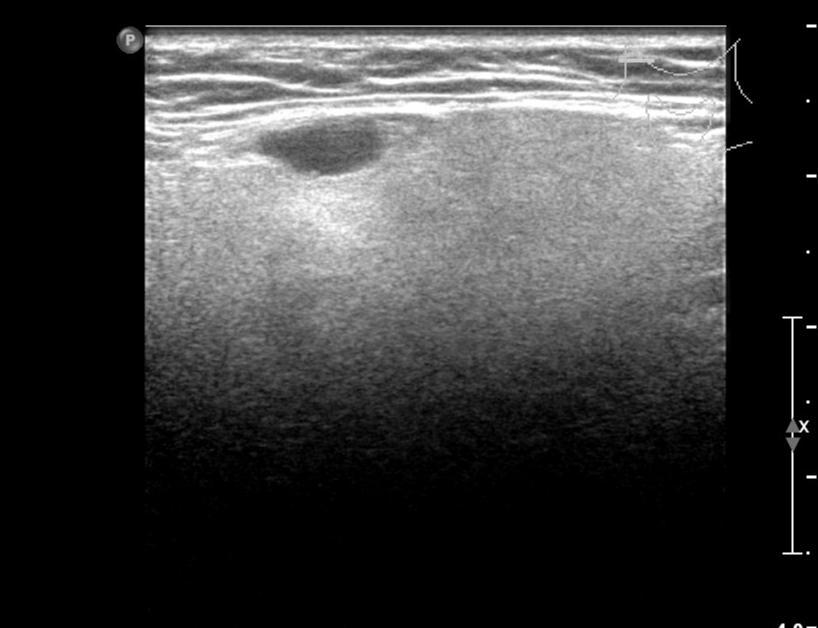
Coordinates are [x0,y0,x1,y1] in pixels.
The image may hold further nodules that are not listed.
Neck ultrasound showing the thyroid, grey scale.
{"nodules": [{"box": [240,114,396,185]}], "biopsy": "benign"}